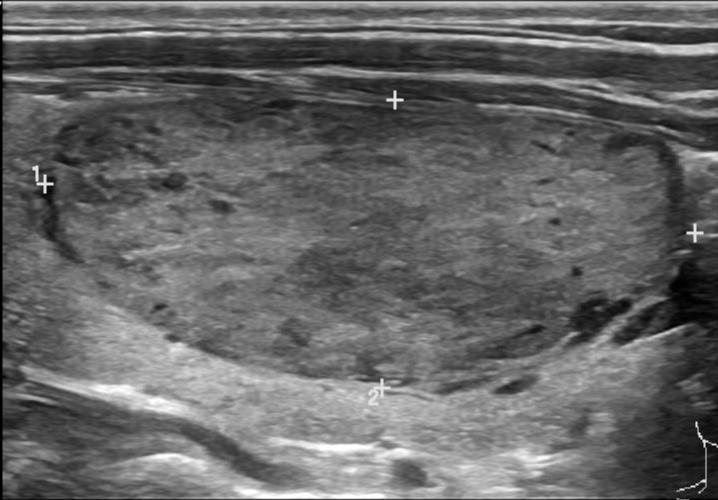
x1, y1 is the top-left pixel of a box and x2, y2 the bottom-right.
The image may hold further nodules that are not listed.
B-mode thyroid ultrasound.
At (x1=44 y1=77 x2=690 y2=395) there is a thyroid nodule that proved malignant on biopsy. It spans more than three quarters of the image width.